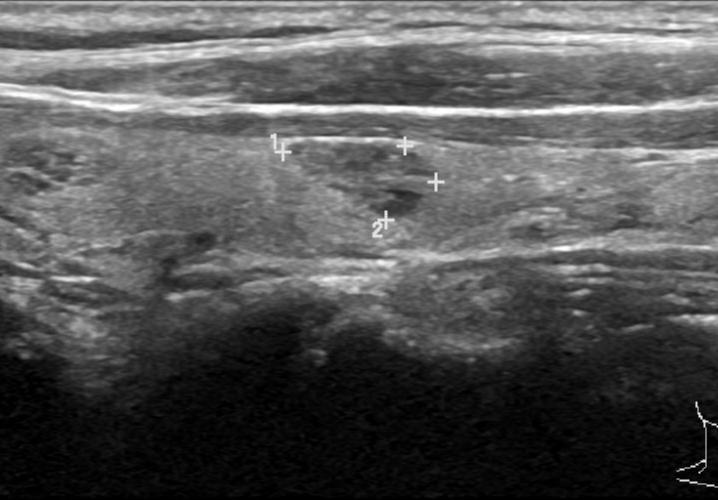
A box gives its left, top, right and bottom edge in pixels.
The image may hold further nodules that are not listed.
Still image from a thyroid ultrasound examination.
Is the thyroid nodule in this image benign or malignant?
It was benign on biopsy.
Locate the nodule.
The nodule is at [288, 131, 430, 214].